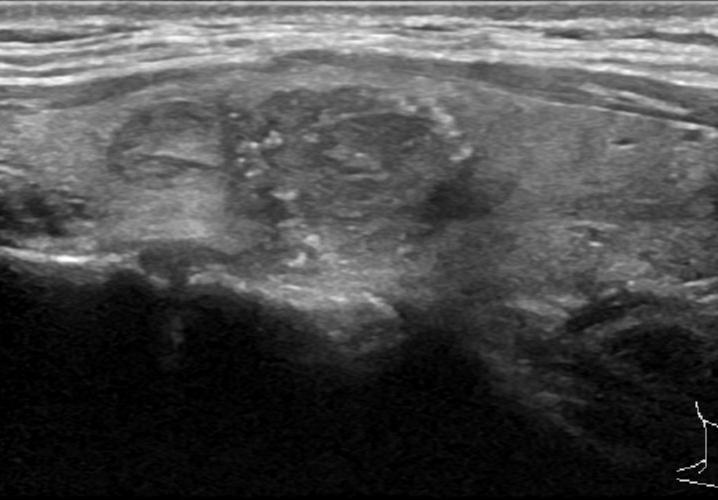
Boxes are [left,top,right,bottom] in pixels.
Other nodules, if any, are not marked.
Thyroid sonogram, B-mode.
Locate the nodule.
The nodule is at [221,82,492,255].
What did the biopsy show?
Malignant.